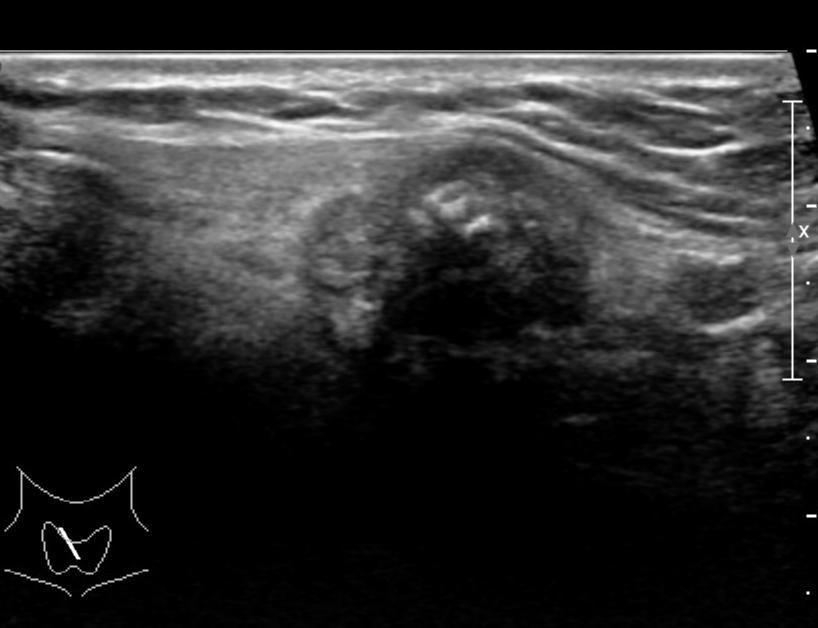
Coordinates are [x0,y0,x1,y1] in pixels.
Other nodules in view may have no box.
B-mode thyroid ultrasound.
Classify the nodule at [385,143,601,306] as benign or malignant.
Malignant.